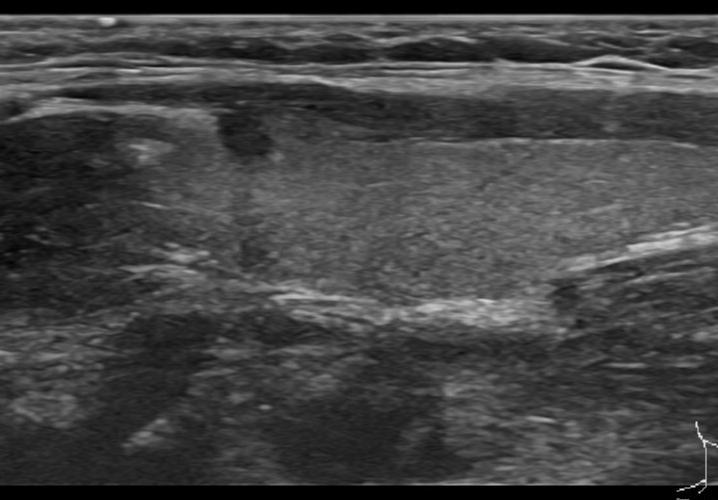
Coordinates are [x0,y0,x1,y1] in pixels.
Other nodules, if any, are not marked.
B-mode ultrasound of the thyroid.
At [204,97,282,164] there is a thyroid nodule that proved malignant on biopsy.